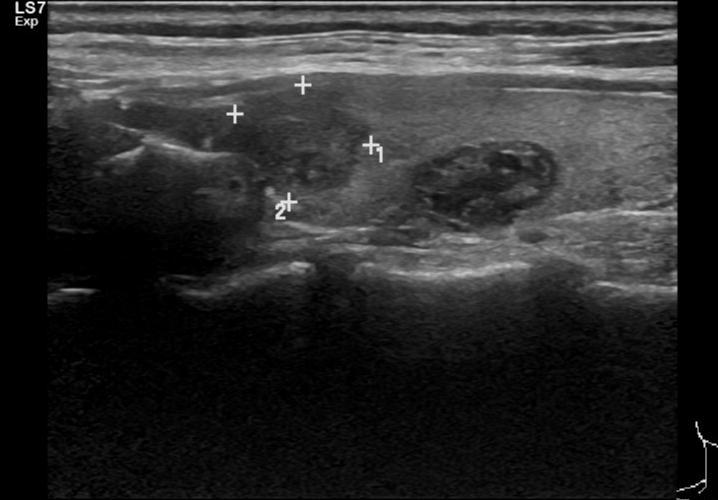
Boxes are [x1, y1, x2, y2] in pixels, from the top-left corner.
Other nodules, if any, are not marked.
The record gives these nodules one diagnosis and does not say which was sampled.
Grey-scale thyroid ultrasound image.
{"nodules": [{"box": [244, 91, 368, 194]}, {"box": [400, 129, 554, 228]}], "recorded_diagnosis": "malignant"}